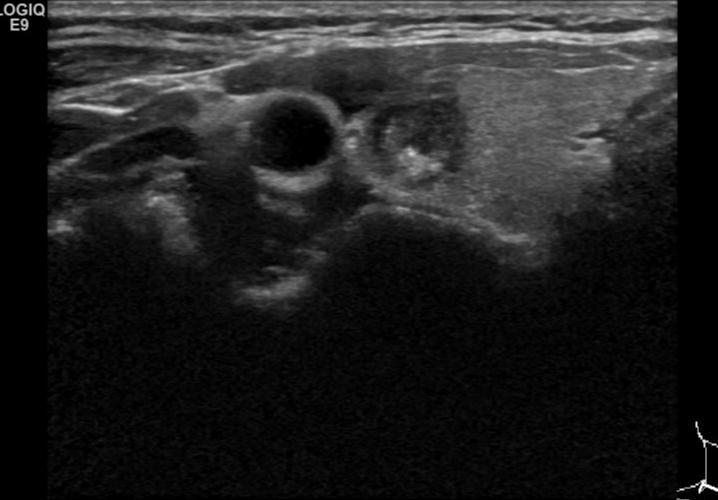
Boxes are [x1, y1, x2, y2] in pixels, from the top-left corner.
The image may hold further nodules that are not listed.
B-mode thyroid ultrasound.
Pathology: malignant
Location: [364, 67, 485, 190]